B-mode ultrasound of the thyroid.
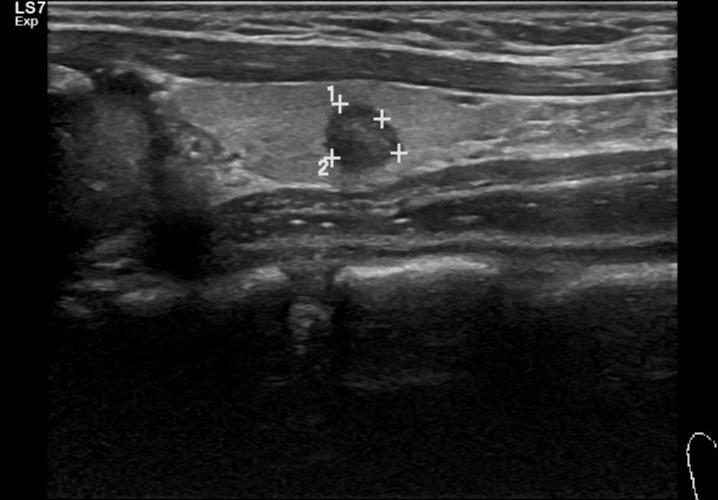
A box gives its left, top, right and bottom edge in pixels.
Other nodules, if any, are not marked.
Location: [313, 102, 404, 170]
Pathology: malignant